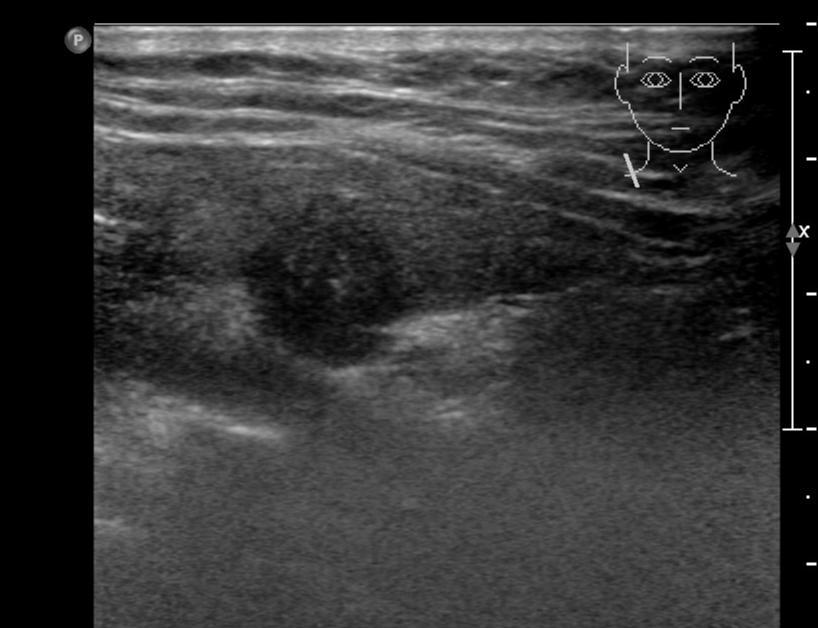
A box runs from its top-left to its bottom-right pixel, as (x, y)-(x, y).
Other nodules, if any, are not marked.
Still image from a thyroid ultrasound examination.
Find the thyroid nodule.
At (240, 184)-(417, 370).
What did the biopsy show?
Malignant on biopsy.